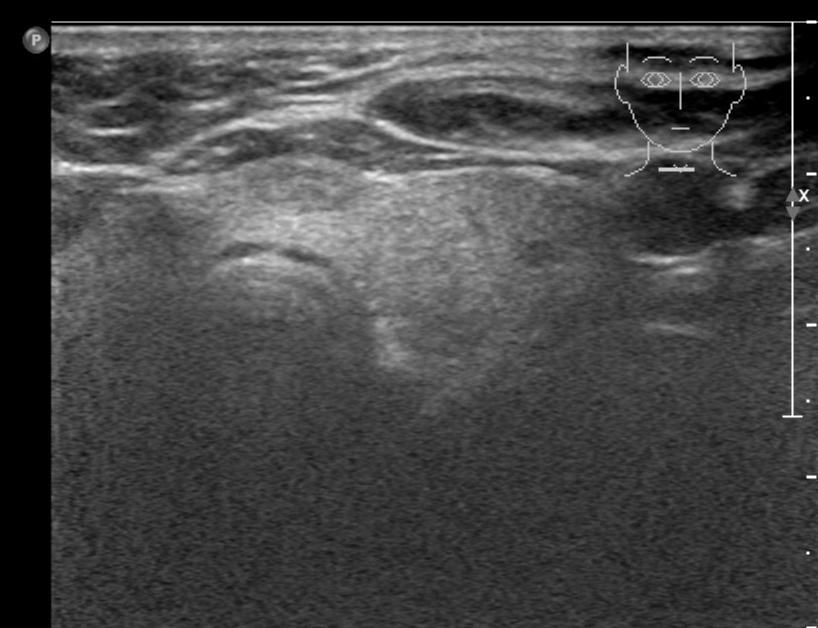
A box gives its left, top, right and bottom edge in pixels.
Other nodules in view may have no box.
Thyroid sonogram, B-mode.
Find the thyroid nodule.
[241, 144, 378, 222]
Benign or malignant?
Benign on biopsy.